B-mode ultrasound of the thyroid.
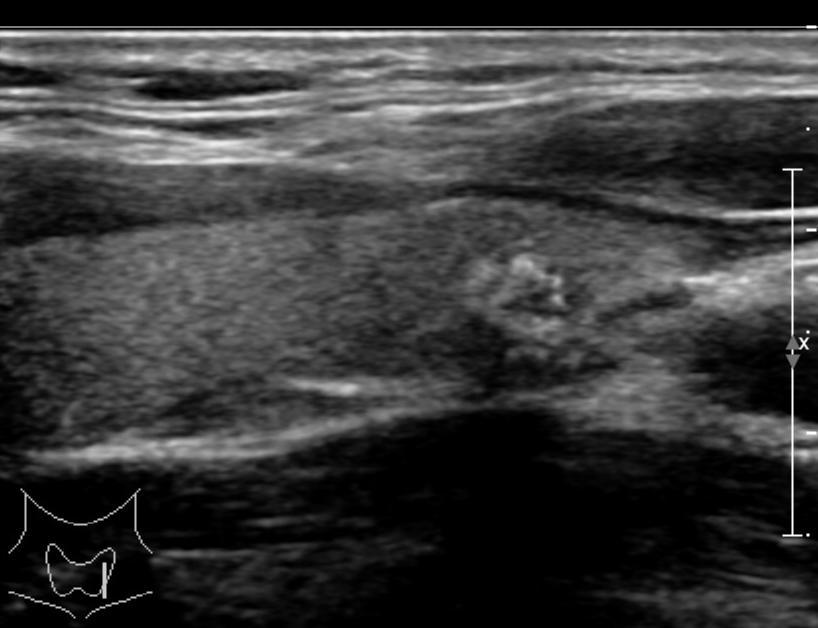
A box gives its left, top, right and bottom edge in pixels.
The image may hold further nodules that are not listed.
{"nodules": [{"box": [445, 240, 588, 349]}], "biopsy": "malignant"}